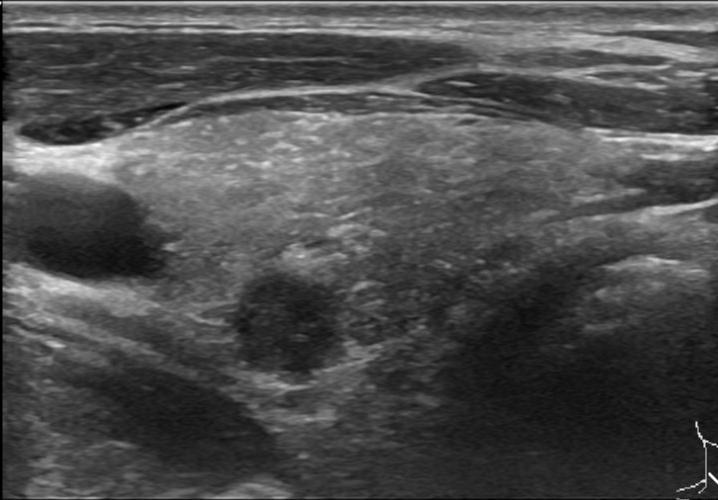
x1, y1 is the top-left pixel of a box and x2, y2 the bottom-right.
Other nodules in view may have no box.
Grey-scale thyroid ultrasound image.
Malignant nodule (biopsy-confirmed): (x1=222 y1=259 x2=364 y2=389). Its width is about a fifth of the image's.